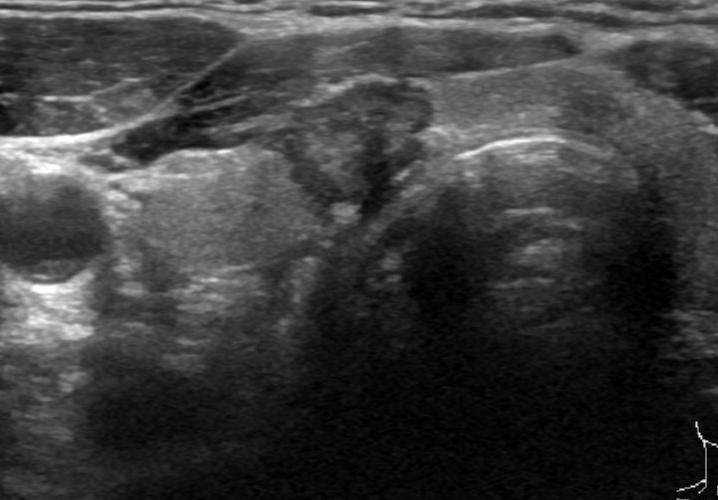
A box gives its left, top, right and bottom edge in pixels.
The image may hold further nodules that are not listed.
This is a B-mode ultrasound image of the thyroid gland.
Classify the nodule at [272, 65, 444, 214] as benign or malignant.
Malignant on biopsy.